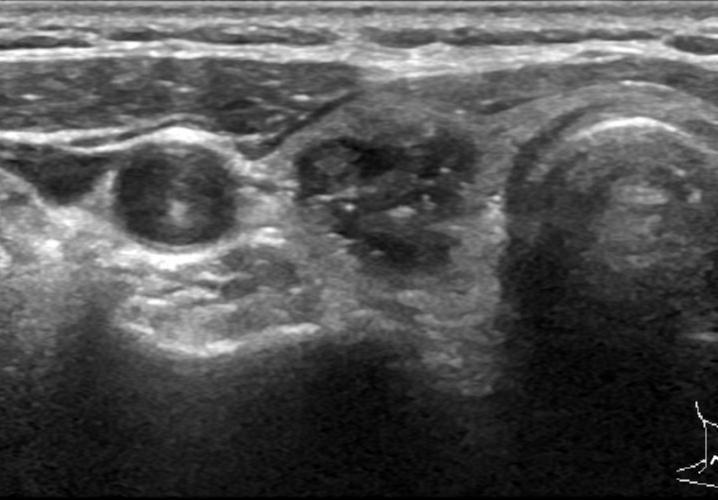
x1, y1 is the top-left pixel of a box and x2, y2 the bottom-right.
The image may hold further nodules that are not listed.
Neck ultrasound showing the thyroid, grey scale.
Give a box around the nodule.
At (x1=293 y1=110 x2=490 y2=283).
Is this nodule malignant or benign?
It was malignant on biopsy.